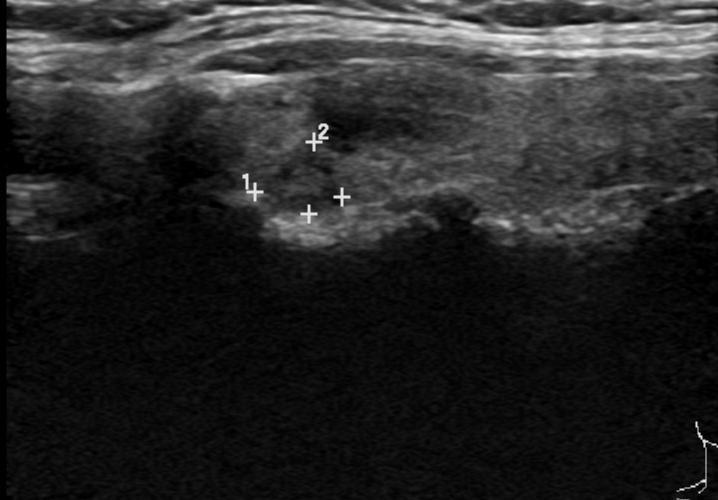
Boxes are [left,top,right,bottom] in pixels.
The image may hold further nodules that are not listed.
Thyroid sonogram, B-mode.
Finding: Thyroid nodule at [263,147,341,210].
Outcome: Benign.